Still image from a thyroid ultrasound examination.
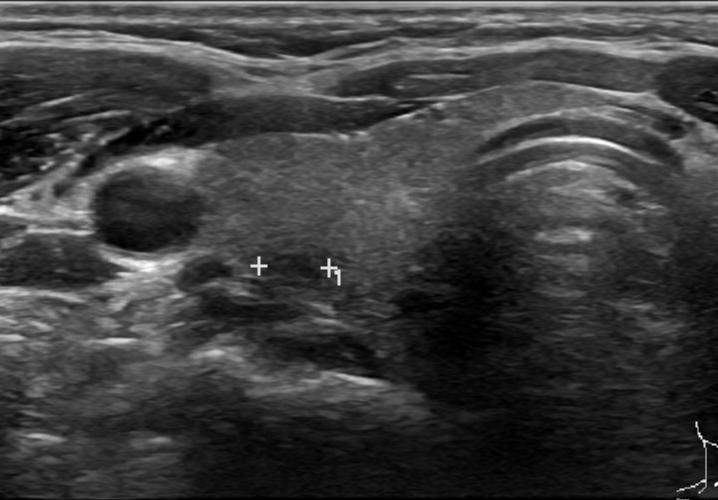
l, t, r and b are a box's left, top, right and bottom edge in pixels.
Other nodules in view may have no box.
Location: (l=253, t=232, r=328, b=291)
Pathology: benign